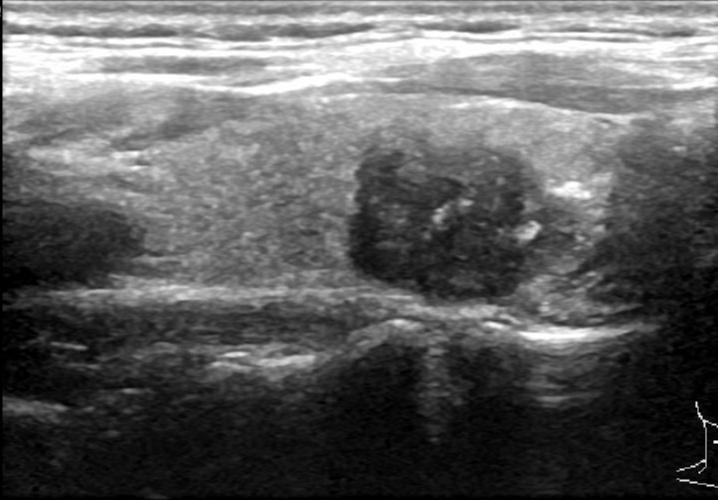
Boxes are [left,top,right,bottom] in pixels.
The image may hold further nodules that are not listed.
Thyroid sonogram, B-mode.
A thyroid nodule occupies [342,117,556,305]. Biopsy result: malignant.